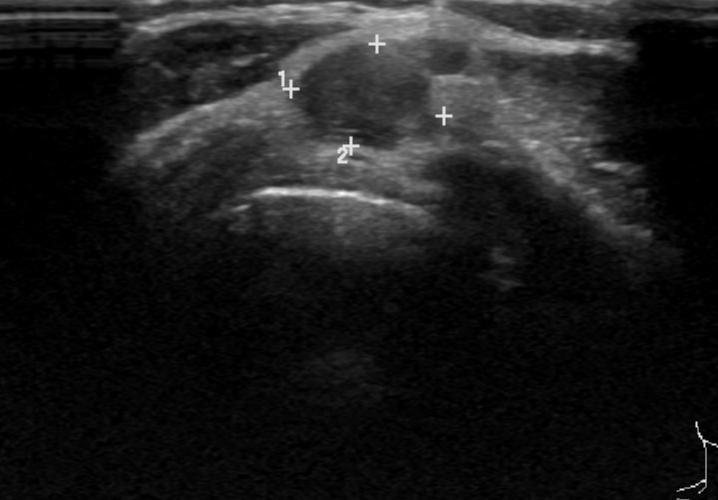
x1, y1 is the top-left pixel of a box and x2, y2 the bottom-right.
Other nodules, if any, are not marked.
Grey-scale thyroid ultrasound image.
At (x1=293 y1=42 x2=444 y2=142) there is a thyroid nodule that proved malignant on biopsy.